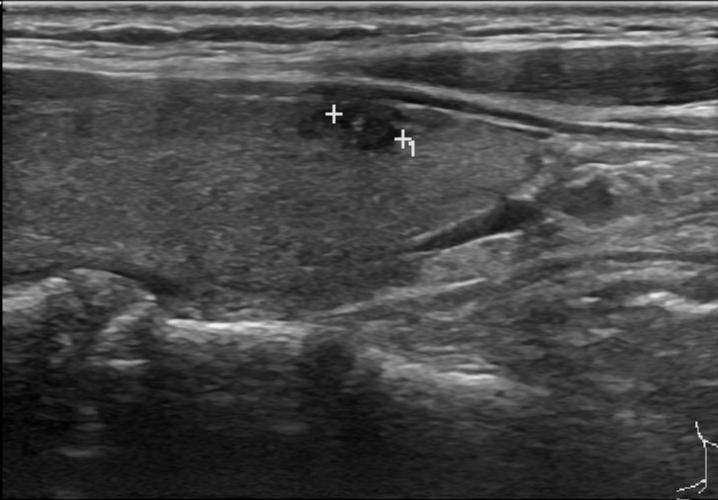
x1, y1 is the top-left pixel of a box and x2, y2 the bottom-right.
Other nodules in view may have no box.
Neck ultrasound showing the thyroid, grey scale.
Pathology: malignant
Location: (x1=336 y1=101 x2=400 y2=158)